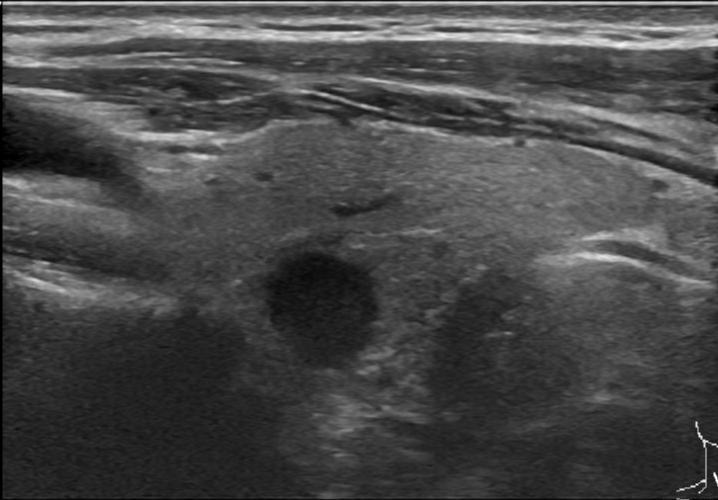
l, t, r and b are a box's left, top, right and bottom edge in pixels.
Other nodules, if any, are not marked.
Still image from a thyroid ultrasound examination.
Ultrasound: A nodule lies at (l=247, t=219, r=397, b=377).
Biopsy: Malignant.